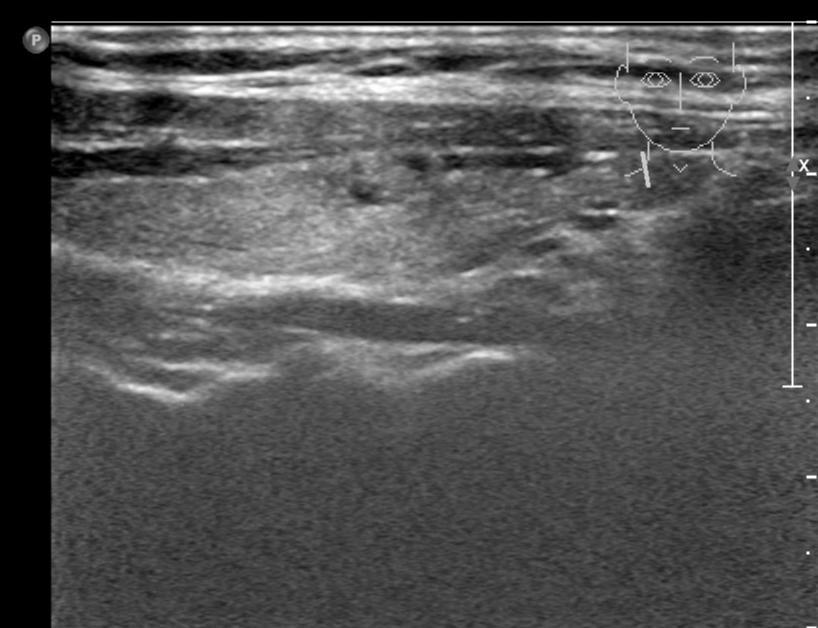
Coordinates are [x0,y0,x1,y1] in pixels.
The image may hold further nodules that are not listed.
B-mode thyroid ultrasound.
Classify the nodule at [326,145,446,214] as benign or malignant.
Benign on biopsy.